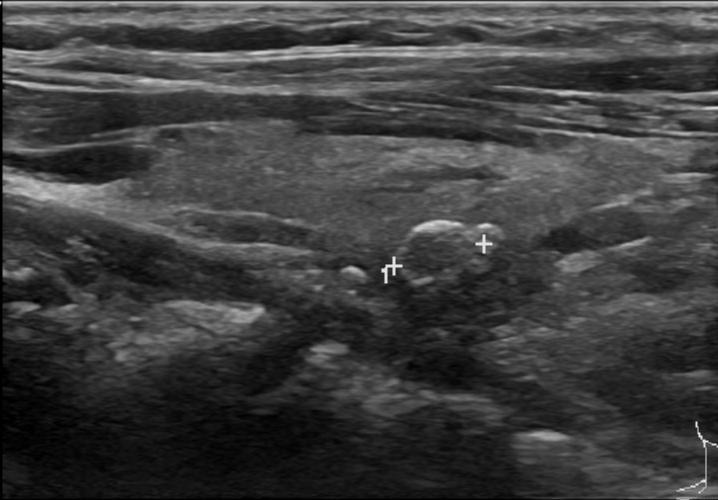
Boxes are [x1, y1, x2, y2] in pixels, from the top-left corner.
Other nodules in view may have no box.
B-mode ultrasound of the thyroid.
{"nodules": [{"box": [403, 204, 477, 283]}], "biopsy": "malignant"}